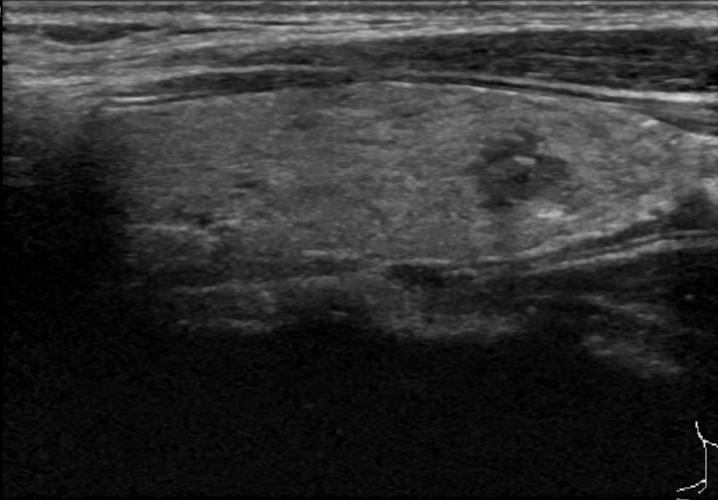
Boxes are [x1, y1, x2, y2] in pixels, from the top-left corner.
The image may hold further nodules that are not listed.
Grey-scale thyroid ultrasound image.
Biopsy result: benign
Nodule: [460, 119, 579, 220]